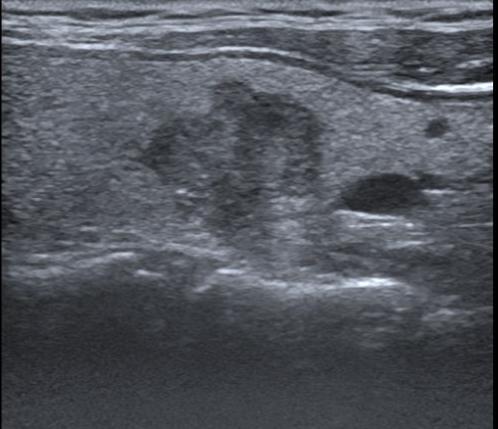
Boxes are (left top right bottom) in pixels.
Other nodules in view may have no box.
Neck ultrasound showing the thyroid, grey scale.
At (136 69 329 233) there is a thyroid nodule that proved malignant on biopsy.